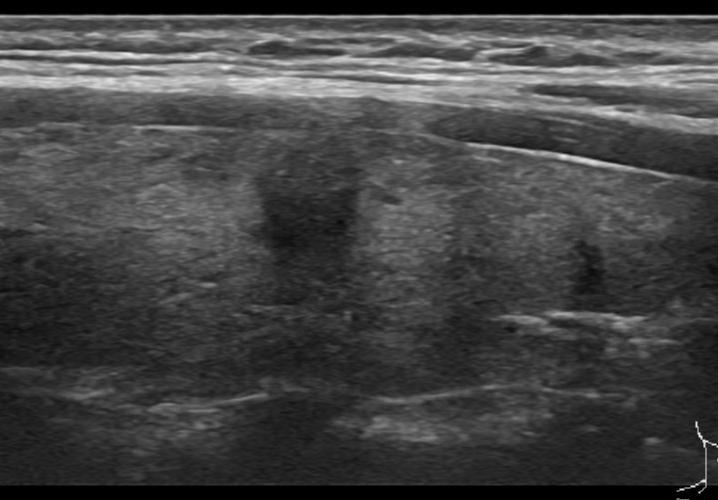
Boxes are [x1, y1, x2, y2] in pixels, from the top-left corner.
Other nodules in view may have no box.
Neck ultrasound showing the thyroid, grey scale.
{"nodules": [{"box": [245, 134, 369, 252]}], "biopsy": "malignant"}